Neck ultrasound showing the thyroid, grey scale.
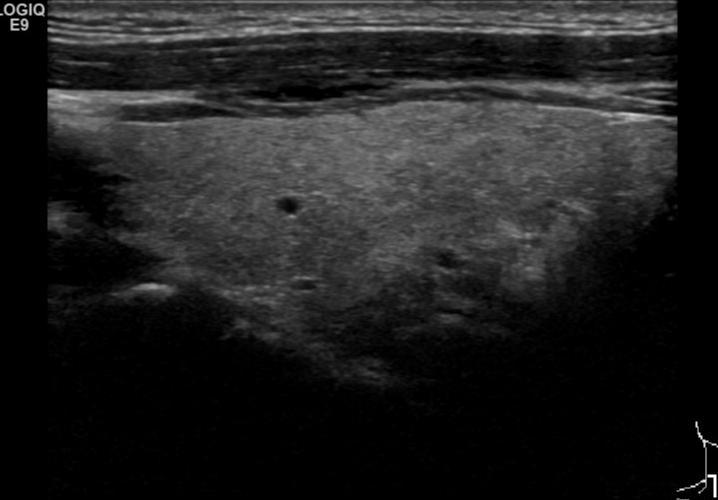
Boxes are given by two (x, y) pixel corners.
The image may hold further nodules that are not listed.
A benign thyroid nodule, confirmed by biopsy, at (260, 188)-(312, 223). It spans less than a tenth of the image width.